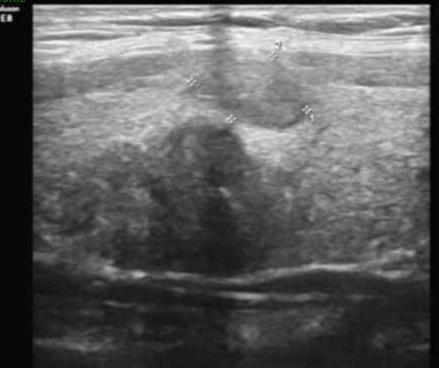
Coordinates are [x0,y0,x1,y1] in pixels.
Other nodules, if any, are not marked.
Neck ultrasound showing the thyroid, grey scale.
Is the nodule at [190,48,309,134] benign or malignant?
Malignant.